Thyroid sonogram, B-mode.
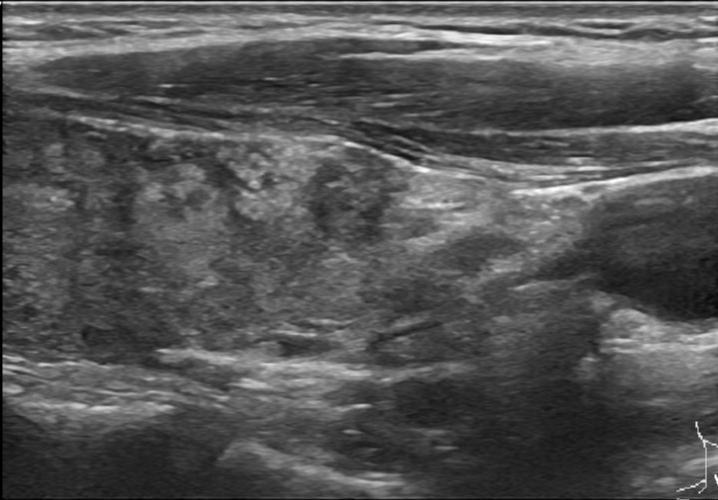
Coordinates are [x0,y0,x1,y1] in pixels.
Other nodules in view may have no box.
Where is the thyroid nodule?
The nodule is at [296,137,401,266].
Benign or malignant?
It was malignant on biopsy.